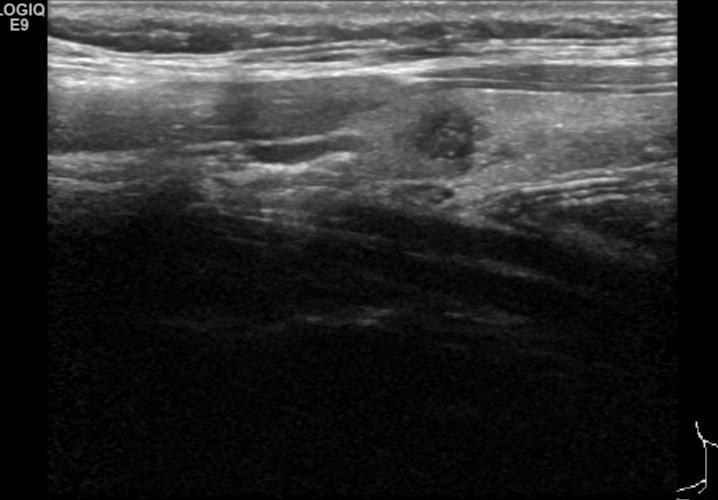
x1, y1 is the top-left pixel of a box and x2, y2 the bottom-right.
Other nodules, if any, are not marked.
Thyroid sonogram, B-mode.
nodule box: (x1=408 y1=102 x2=493 y2=171)
biopsy: malignant